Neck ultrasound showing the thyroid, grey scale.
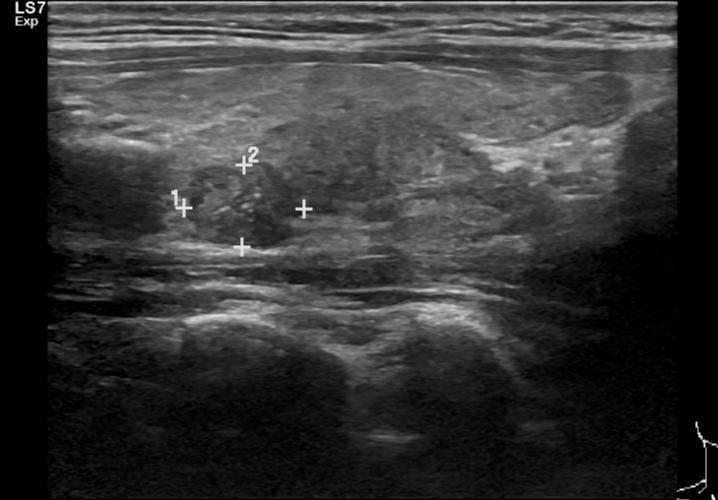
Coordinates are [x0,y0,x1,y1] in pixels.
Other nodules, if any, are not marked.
Location: [185,163,293,242]
Pathology: malignant